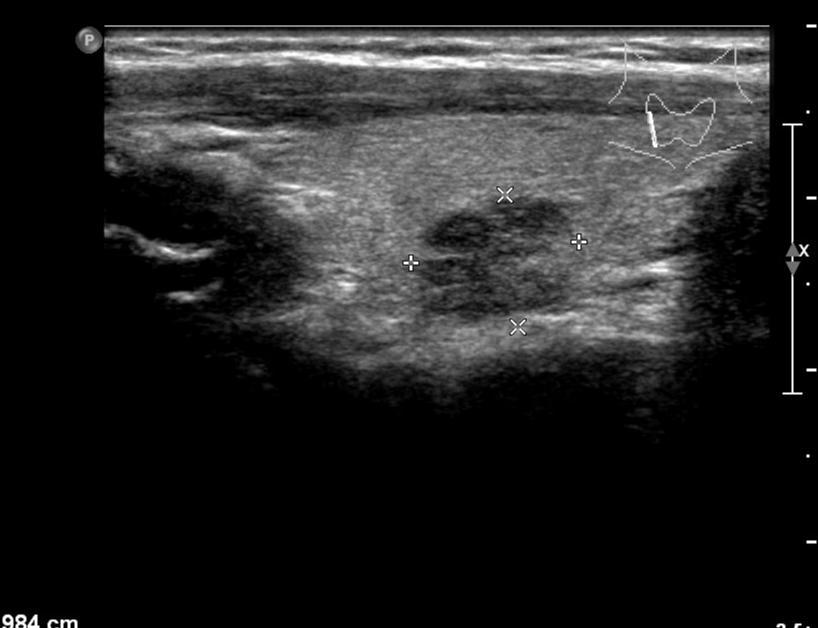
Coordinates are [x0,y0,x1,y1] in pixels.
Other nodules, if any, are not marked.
This is a B-mode ultrasound image of the thyroid gland.
There is a thyroid nodule at [411,206,581,328]. It spans about a fifth of the image width. Biopsy result: benign.